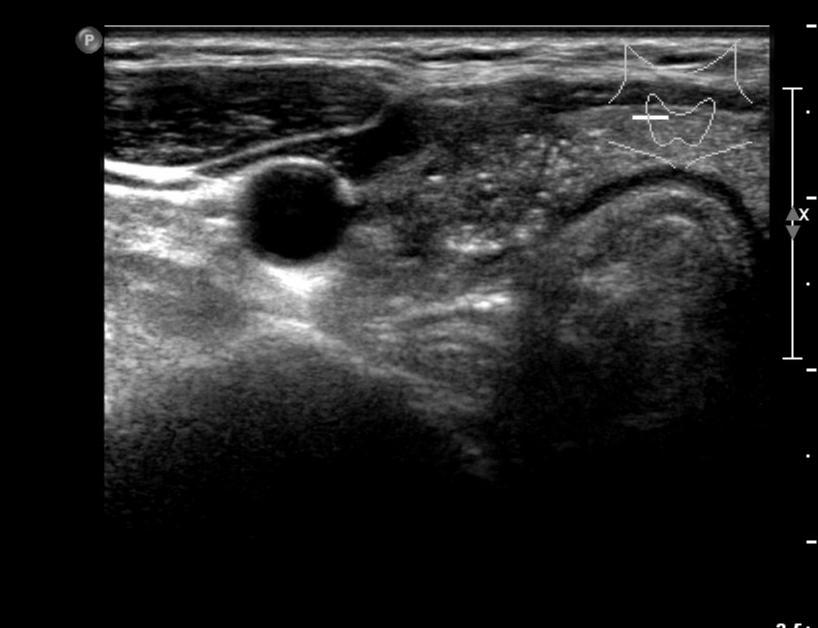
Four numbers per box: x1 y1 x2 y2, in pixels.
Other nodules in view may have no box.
B-mode ultrasound of the thyroid.
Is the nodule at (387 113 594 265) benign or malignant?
Malignant on biopsy.